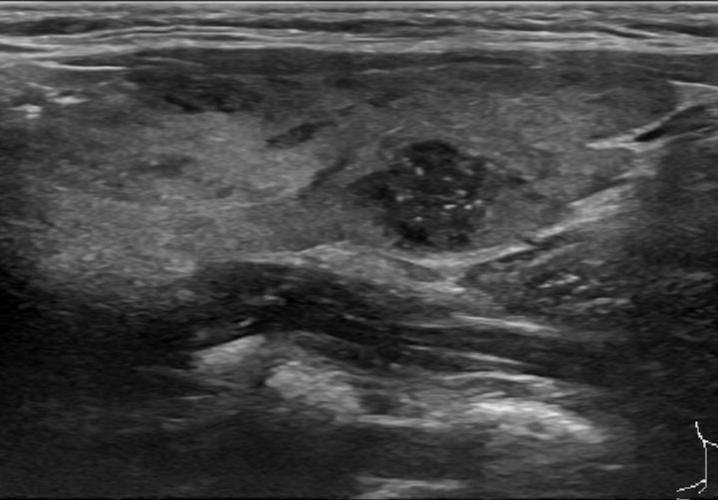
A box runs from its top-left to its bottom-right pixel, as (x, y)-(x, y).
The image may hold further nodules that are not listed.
B-mode ultrasound of the thyroid.
A thyroid nodule occupies (338, 127)-(523, 251). Its width is about a quarter of the image's. The biopsy-confirmed diagnosis is malignant.